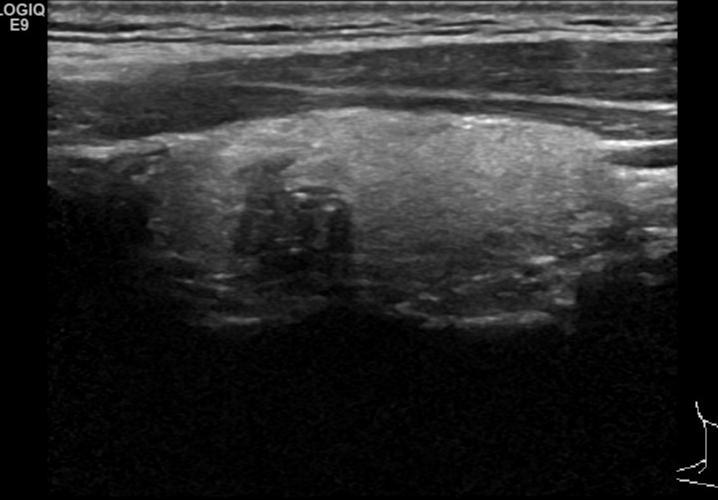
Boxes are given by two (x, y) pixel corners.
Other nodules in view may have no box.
Ultrasound of the thyroid gland, two-dimensional grey-scale view.
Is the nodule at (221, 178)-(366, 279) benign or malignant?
Malignant.